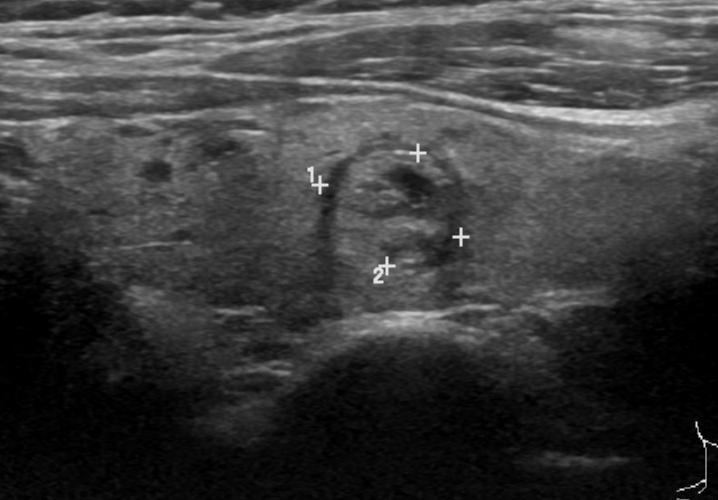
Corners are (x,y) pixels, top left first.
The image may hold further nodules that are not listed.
Still image from a thyroid ultrasound examination.
FINDINGS
Thyroid nodule at (325,148) to (463,274).
BIOPSY
Benign.